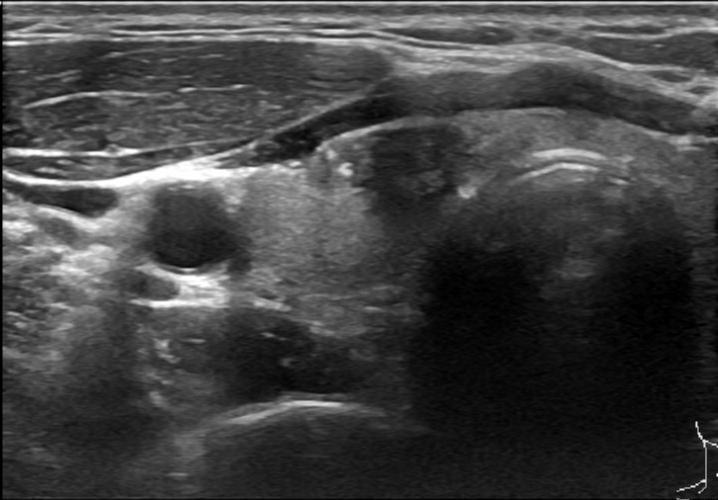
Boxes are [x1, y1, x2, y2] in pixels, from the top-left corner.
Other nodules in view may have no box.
B-mode thyroid ultrasound.
The nodule is at [347, 116, 475, 224]. Malignant on biopsy.